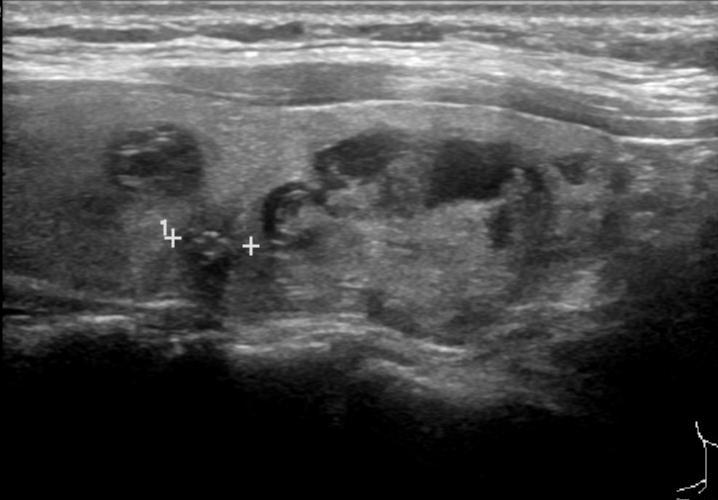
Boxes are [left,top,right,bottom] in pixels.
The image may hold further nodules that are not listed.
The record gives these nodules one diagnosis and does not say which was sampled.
Still image from a thyroid ultrasound examination.
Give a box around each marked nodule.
Three nodules, left to right: [94,109,201,195]; [183,216,243,283]; [253,122,562,341].
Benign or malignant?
The diagnosis recorded for this image is malignant.